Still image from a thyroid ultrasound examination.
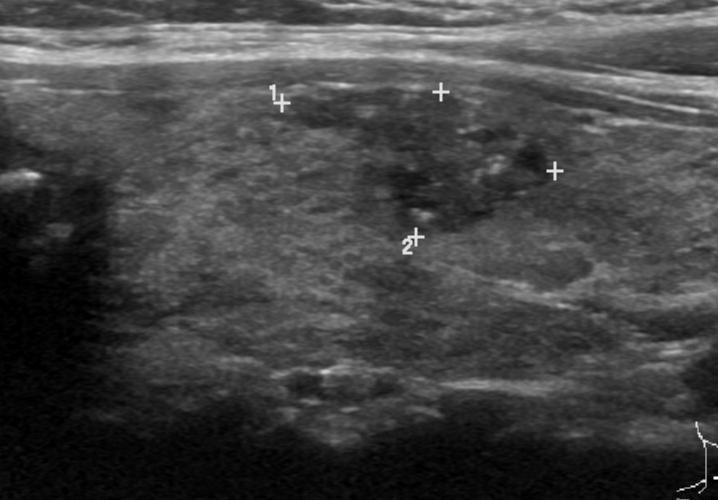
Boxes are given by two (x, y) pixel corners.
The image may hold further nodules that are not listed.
biopsy: malignant
nodule box: (288, 78)-(547, 240)